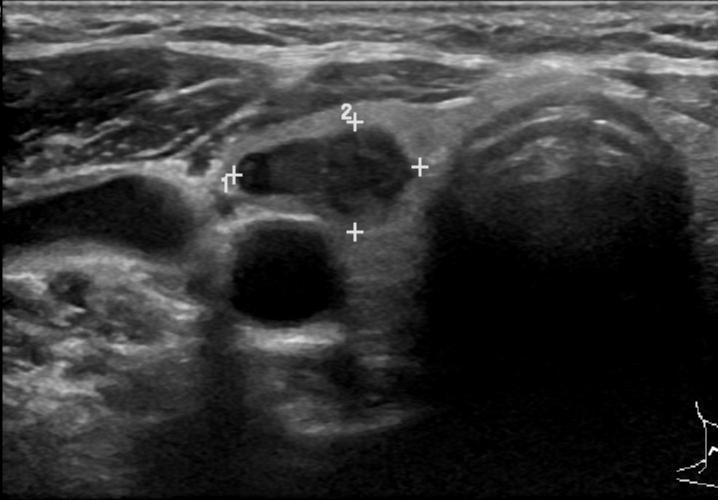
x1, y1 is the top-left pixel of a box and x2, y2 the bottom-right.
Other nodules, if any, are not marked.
Still image from a thyroid ultrasound examination.
nodule box: (x1=235 y1=119 x2=413 y2=223)
biopsy: benign